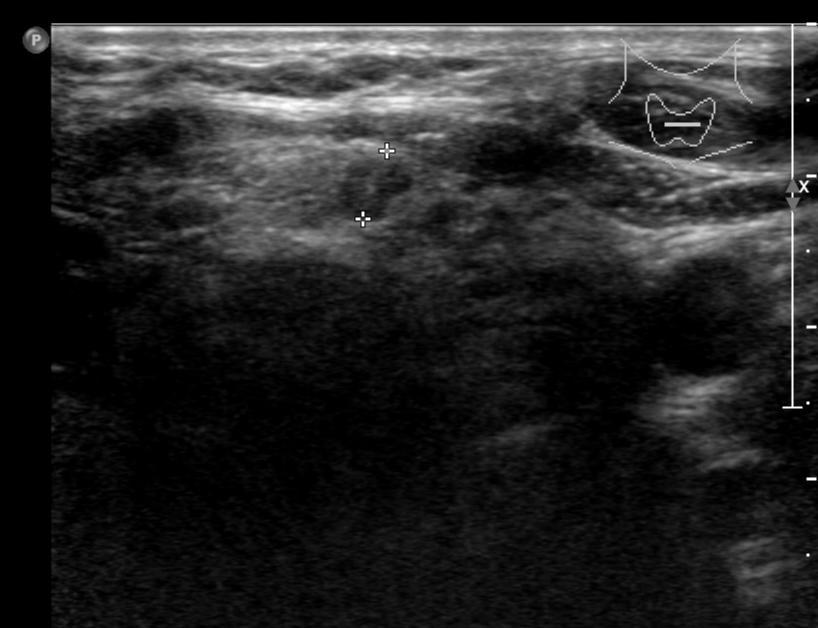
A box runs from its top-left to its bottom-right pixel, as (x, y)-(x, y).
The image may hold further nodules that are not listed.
Still image from a thyroid ultrasound examination.
Biopsy-proven benign nodule at (337, 152)-(419, 215). It spans about a tenth of the image width.